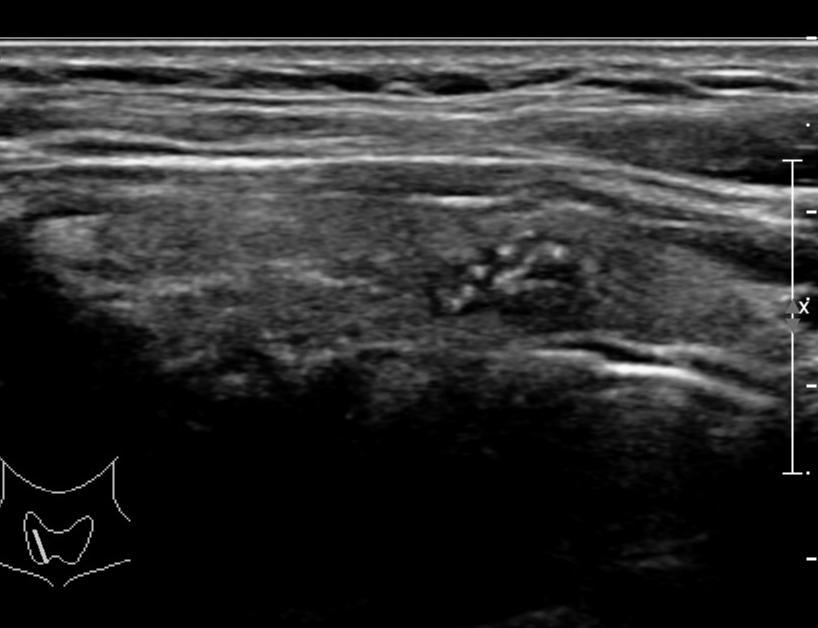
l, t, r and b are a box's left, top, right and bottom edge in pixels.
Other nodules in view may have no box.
Thyroid sonogram, B-mode.
Findings: The nodule is at (l=416, t=214, r=587, b=326).
Pathology: Malignant nodule.